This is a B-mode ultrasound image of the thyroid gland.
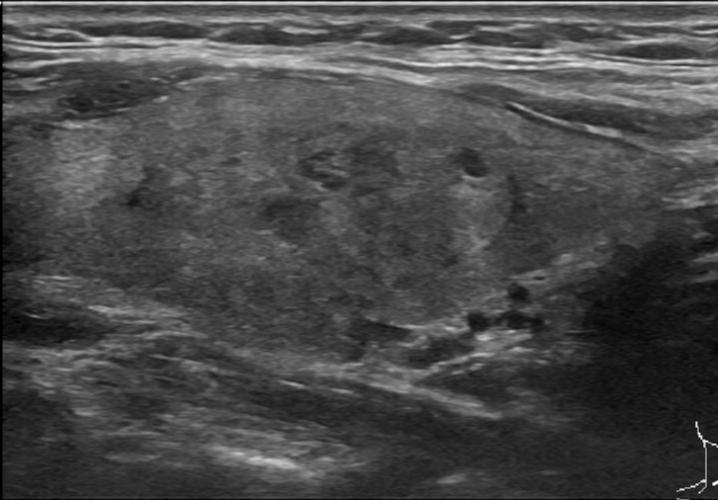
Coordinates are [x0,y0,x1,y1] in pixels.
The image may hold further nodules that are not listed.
{"nodules": [{"box": [135,112,521,334]}], "biopsy": "benign"}